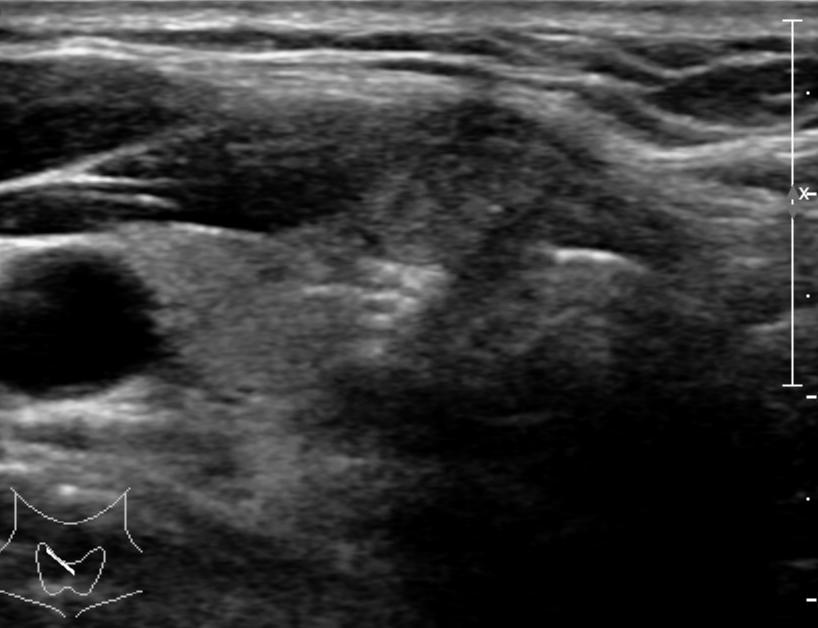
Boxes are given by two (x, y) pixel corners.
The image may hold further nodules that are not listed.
Thyroid sonogram, B-mode.
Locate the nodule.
At (372, 130)-(568, 271).
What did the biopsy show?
Malignant.